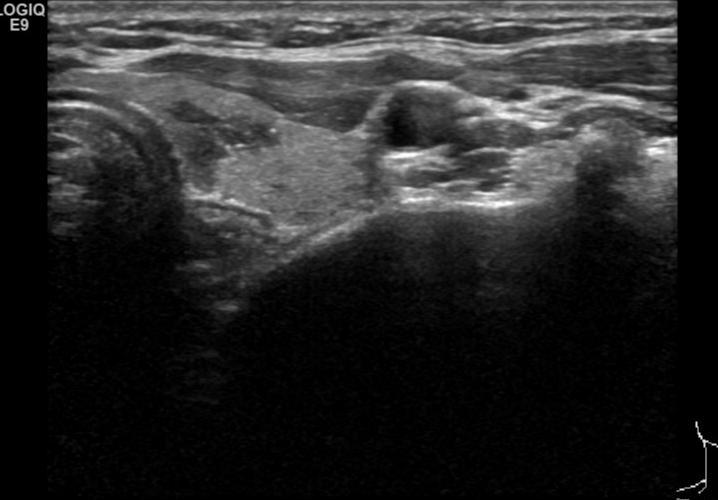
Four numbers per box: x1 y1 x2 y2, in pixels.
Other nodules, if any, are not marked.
This is a B-mode ultrasound image of the thyroid gland.
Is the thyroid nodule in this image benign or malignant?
Malignant on biopsy.
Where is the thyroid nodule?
The nodule is at (155 86 297 200).